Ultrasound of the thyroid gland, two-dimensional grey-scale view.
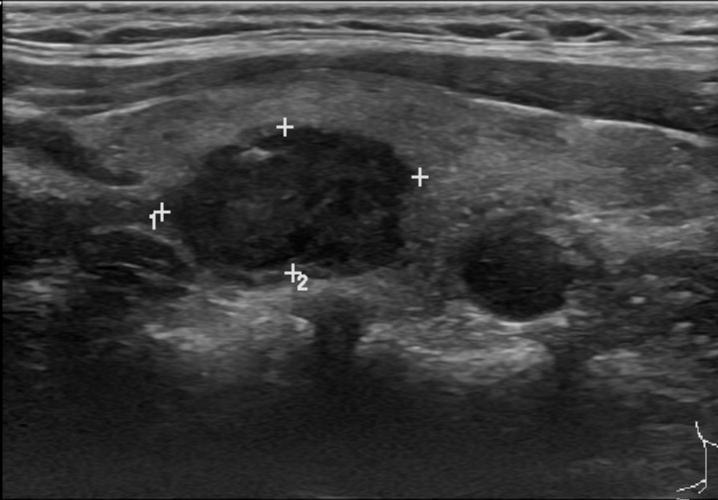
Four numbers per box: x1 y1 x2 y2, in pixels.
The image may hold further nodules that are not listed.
There is a thyroid nodule at (163 127 417 287). It spans about a third of the image width. Biopsy confirmed a malignant nodule.